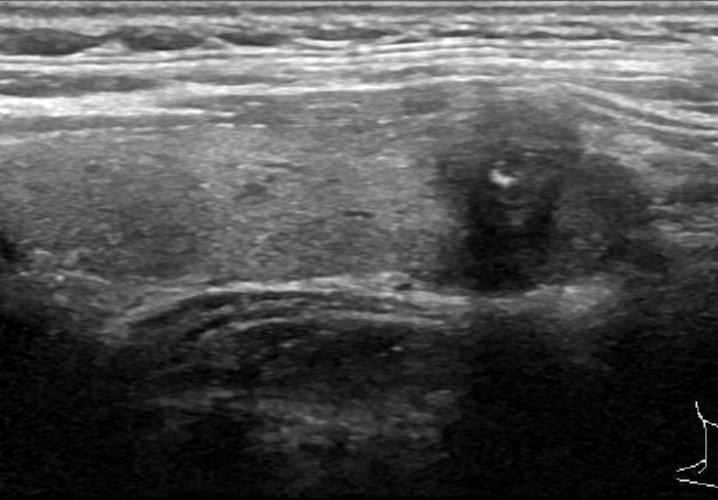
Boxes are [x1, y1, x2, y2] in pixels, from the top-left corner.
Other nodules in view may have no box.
This is a B-mode ultrasound image of the thyroid gland.
Findings: A thyroid nodule occupies [425, 125, 650, 298].
Pathology: Malignant nodule.